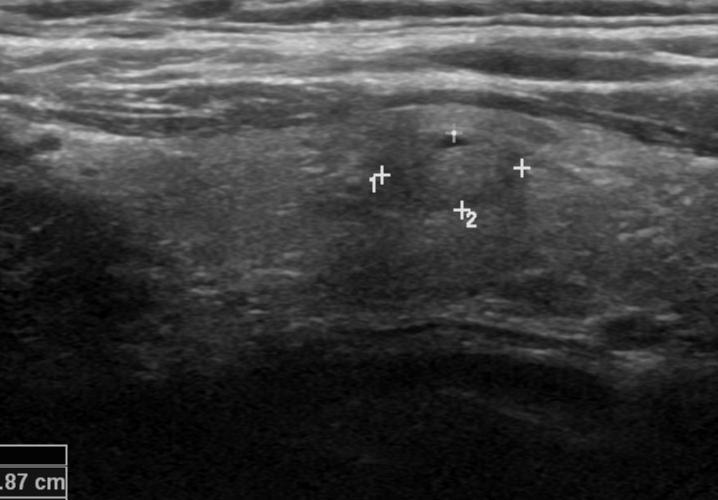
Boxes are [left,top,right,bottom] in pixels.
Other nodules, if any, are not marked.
Ultrasound of the thyroid gland, two-dimensional grey-scale view.
A benign thyroid nodule, confirmed by biopsy, at [389,137,514,206].